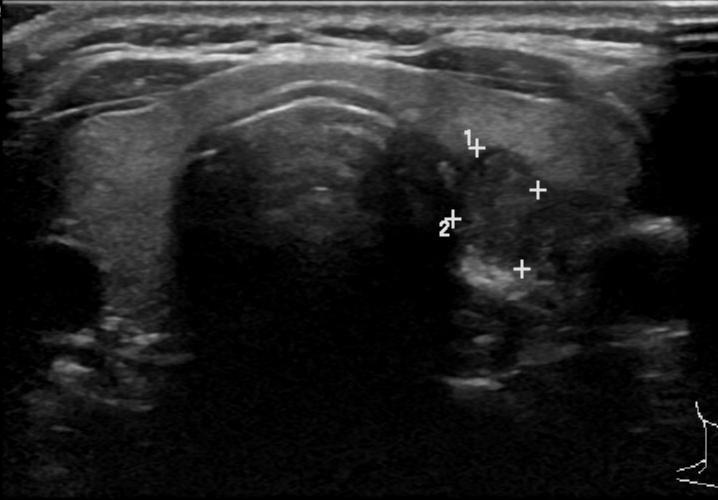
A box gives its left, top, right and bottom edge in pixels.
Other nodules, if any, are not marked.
B-mode ultrasound of the thyroid.
Thyroid nodule at [454, 139, 546, 271]. It spans about an eighth of the image width. Malignant on biopsy.